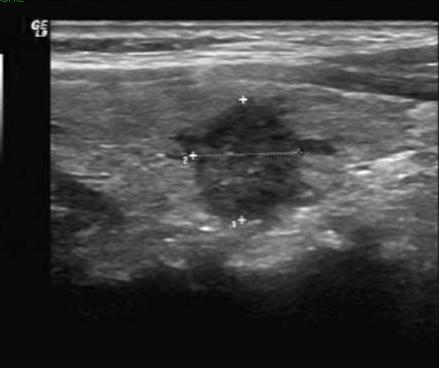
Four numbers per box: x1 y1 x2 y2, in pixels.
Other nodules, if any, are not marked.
Neck ultrasound showing the thyroid, grey scale.
FINDINGS
A nodule lies at (186 95 317 225). Its width is about a third of the image's.
BIOPSY
Malignant nodule.